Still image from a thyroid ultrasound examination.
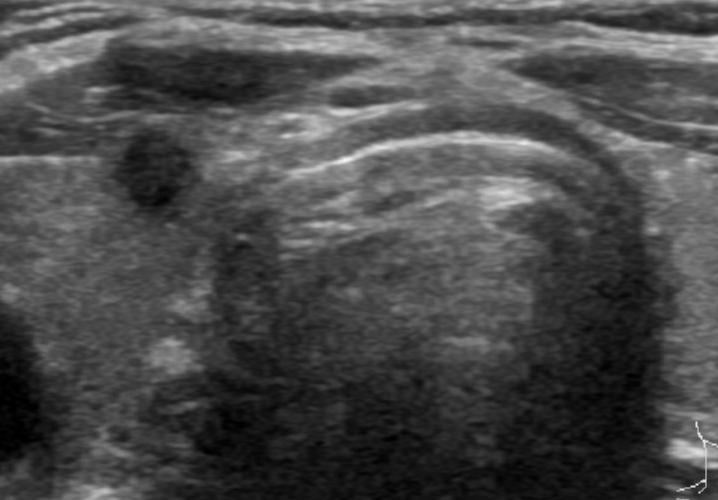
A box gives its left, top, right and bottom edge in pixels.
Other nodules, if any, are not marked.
Findings: The nodule is at [105, 119, 199, 222]. It spans about an eighth of the image width.
Pathology: Malignant nodule.